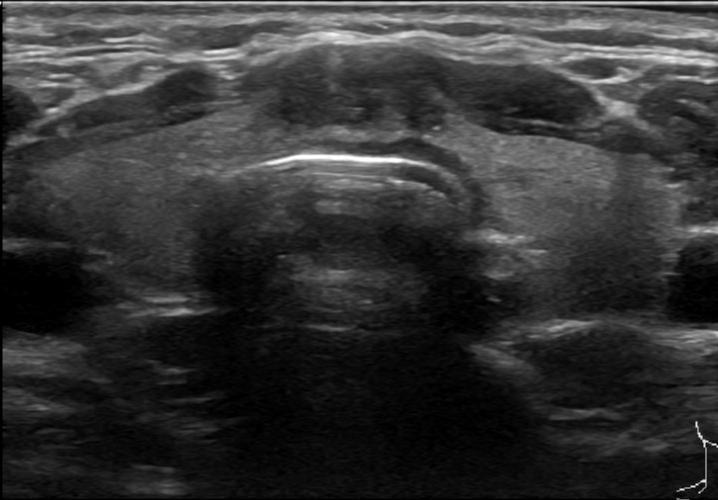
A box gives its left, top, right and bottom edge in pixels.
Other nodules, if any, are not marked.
Grey-scale thyroid ultrasound image.
Malignant nodule (biopsy-confirmed): [267, 38, 457, 156].